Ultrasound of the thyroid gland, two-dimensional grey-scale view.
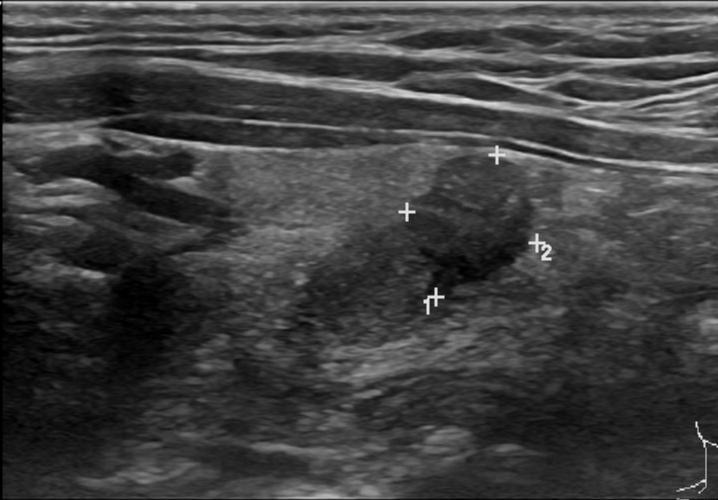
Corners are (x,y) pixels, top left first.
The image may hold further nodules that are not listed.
At (411,143) to (541,295) there is a thyroid nodule that proved malignant on biopsy.